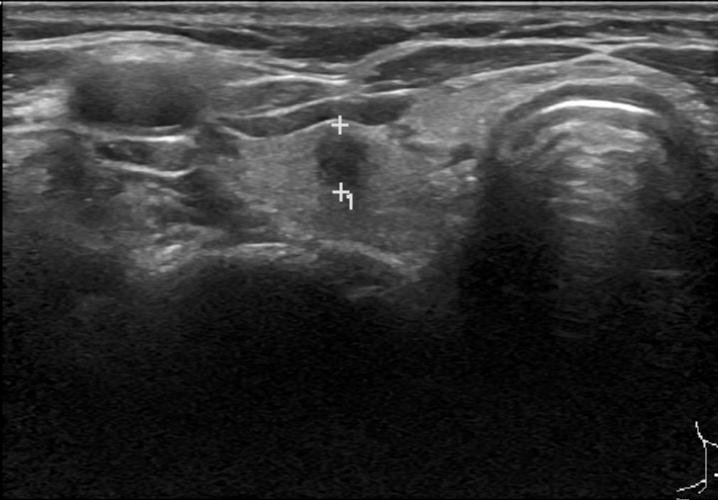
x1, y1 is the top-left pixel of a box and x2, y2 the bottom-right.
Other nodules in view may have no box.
Ultrasound of the thyroid gland, two-dimensional grey-scale view.
Malignant nodule (biopsy-confirmed): (x1=309 y1=121 x2=374 y2=194).